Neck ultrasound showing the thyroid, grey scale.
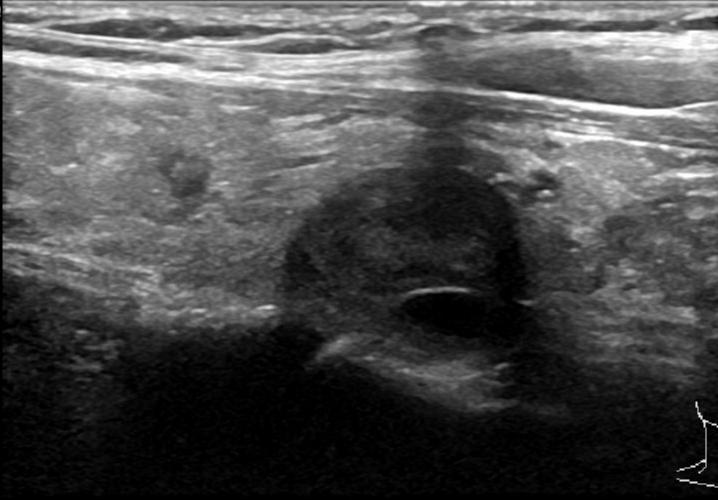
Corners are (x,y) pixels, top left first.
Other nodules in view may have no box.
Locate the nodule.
The nodule is at (273,155) to (534,375).
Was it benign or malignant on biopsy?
Biopsy showed a malignant nodule.